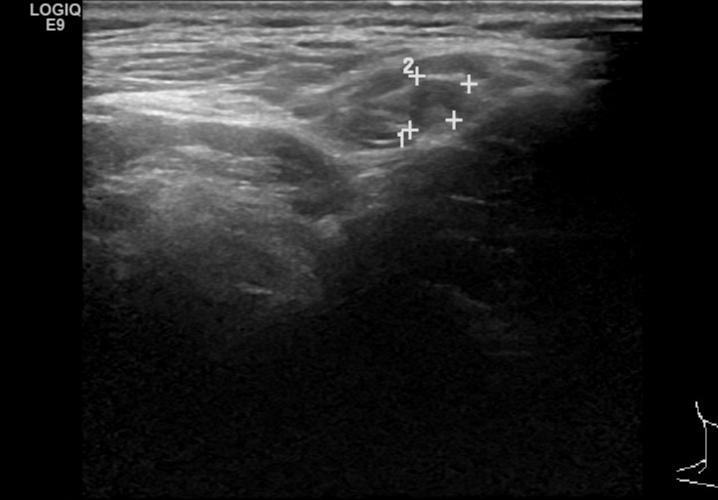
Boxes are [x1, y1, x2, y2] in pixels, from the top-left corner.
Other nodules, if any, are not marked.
Still image from a thyroid ultrasound examination.
At [403, 83, 460, 125] there is a thyroid nodule that proved benign on biopsy.